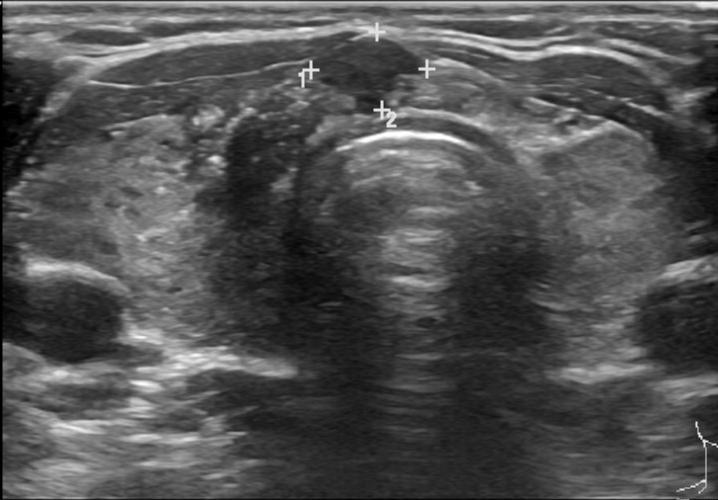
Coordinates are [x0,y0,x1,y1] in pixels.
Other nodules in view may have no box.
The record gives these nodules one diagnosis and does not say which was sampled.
Grey-scale thyroid ultrasound image.
There are two marked nodules: [196,85,325,210]; [311,30,426,109] (left to right). The diagnosis recorded for this image is malignant.